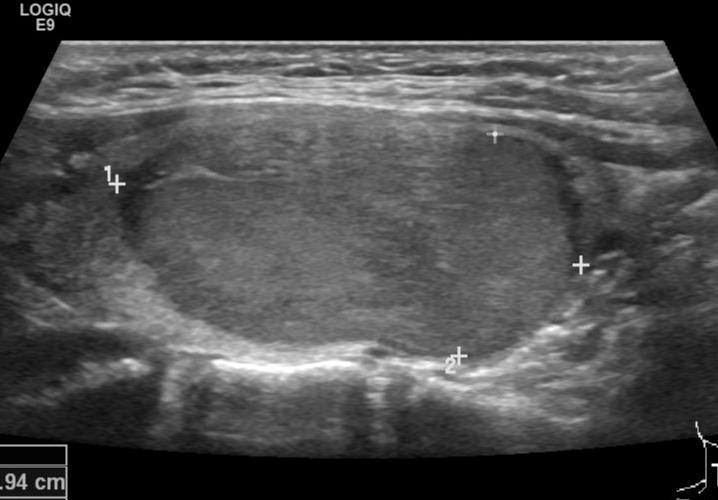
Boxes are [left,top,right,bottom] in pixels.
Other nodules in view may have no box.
Grey-scale thyroid ultrasound image.
The nodule is at [126,111,588,363]. It spans about two thirds of the image width. It was benign on biopsy.